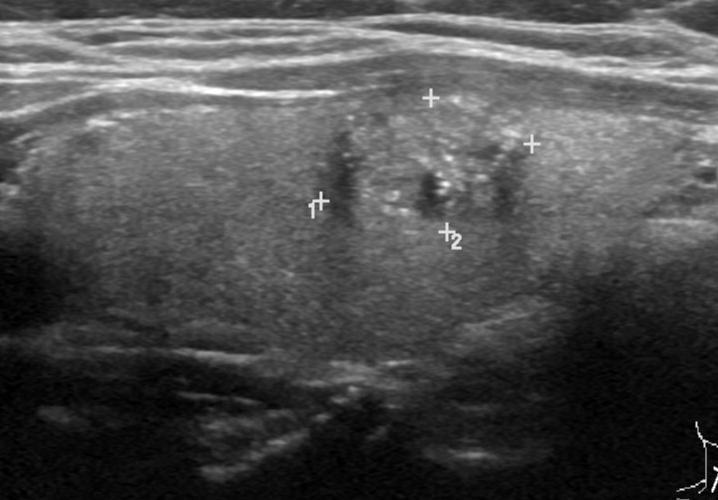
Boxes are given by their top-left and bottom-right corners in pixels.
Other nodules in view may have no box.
Still image from a thyroid ultrasound examination.
Finding: A thyroid nodule is seen at (321,100) to (520,222). It spans about a quarter of the image width.
Outcome: Malignant.